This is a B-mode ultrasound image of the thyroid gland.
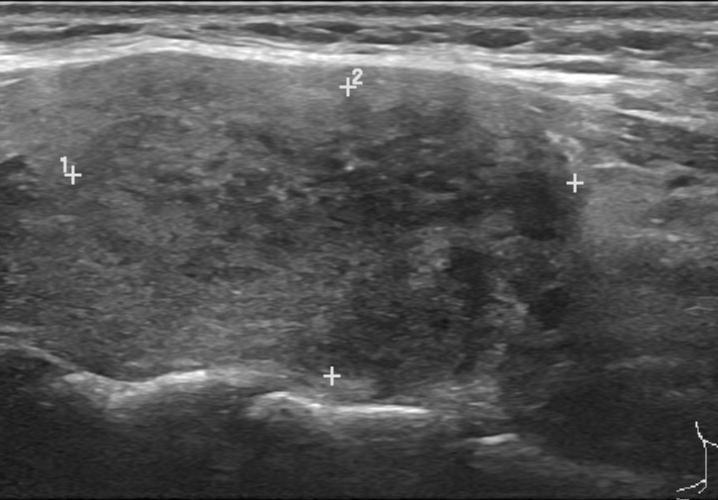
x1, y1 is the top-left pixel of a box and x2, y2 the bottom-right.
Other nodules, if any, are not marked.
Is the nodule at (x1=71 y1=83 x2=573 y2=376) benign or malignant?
Malignant on biopsy.